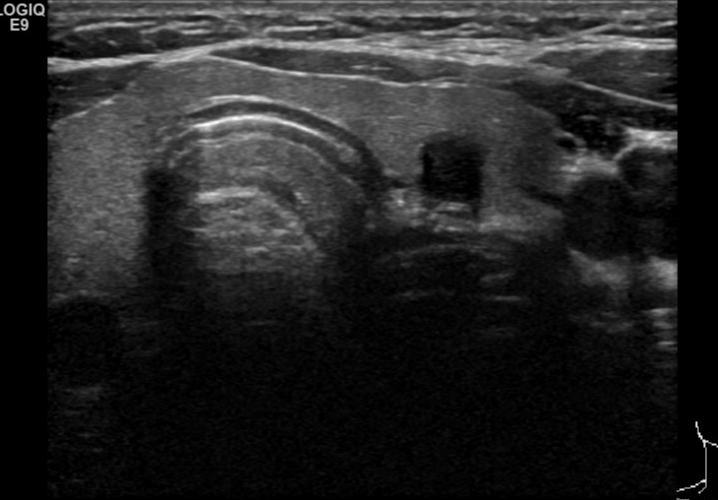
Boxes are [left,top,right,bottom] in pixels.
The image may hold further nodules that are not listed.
Still image from a thyroid ultrasound examination.
A nodule lies at [412,119,488,223]. Its width is about a tenth of the image's. Biopsy result: malignant.